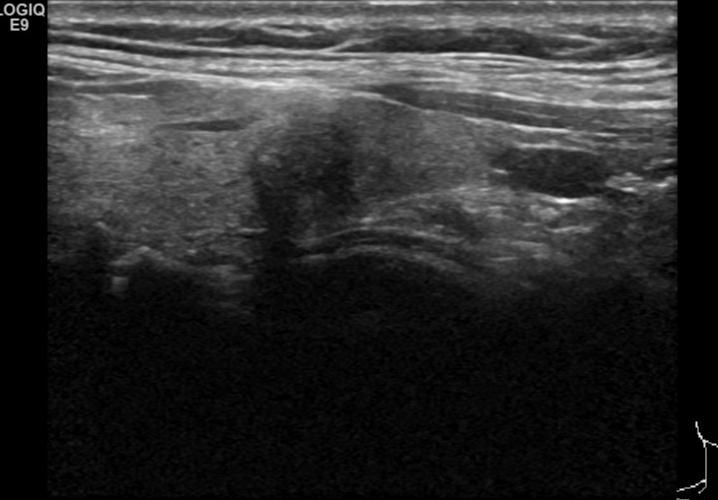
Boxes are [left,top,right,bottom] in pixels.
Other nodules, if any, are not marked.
Thyroid sonogram, B-mode.
There is a thyroid nodule at [240,109,364,203]. Its width is about a sixth of the image's. Biopsy confirmed a malignant nodule.